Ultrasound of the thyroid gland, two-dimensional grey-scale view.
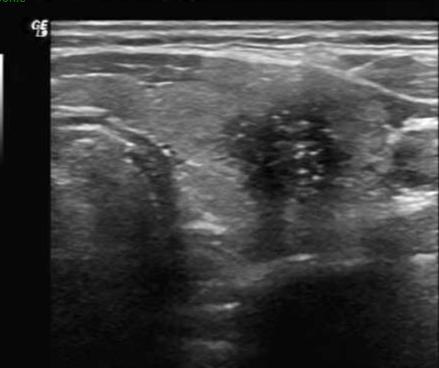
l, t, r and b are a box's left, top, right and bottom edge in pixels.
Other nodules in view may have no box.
A nodule lies at (l=217, t=92, r=356, b=211). Malignant on biopsy.